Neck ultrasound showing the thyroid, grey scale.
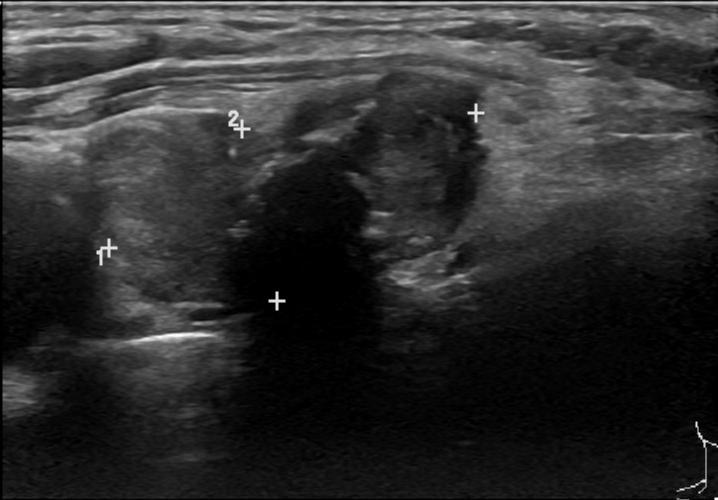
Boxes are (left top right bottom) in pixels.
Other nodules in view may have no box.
Location: (91 58 488 314)
Pathology: malignant